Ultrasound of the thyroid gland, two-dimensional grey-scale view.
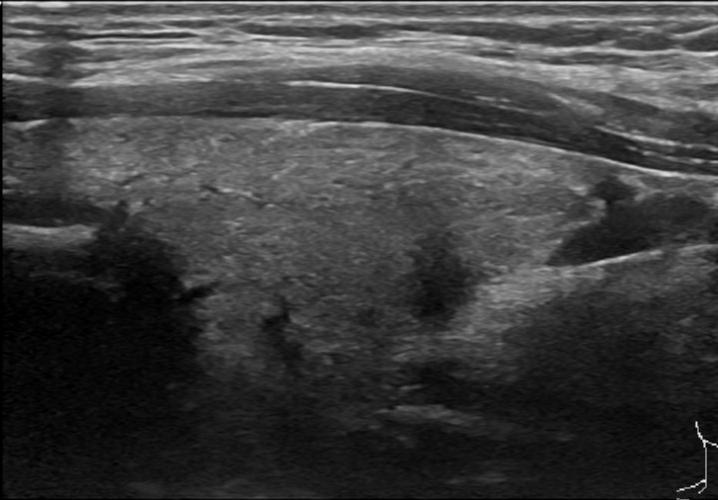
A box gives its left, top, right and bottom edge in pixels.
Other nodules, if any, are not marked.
FINDINGS
A thyroid nodule occupies [394, 222, 480, 336].
BIOPSY
Malignant nodule.